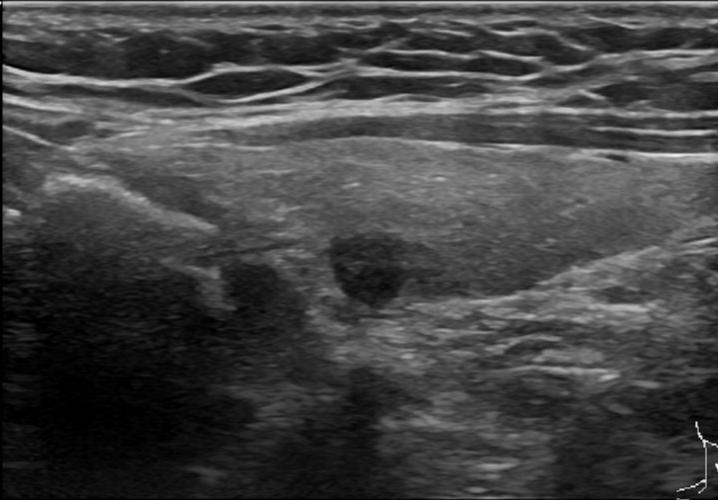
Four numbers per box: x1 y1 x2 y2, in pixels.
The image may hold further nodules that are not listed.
This is a B-mode ultrasound image of the thyroid gland.
FINDINGS
A nodule lies at (321 222 413 314). Its width is about an eighth of the image's.
BIOPSY
Malignant nodule.